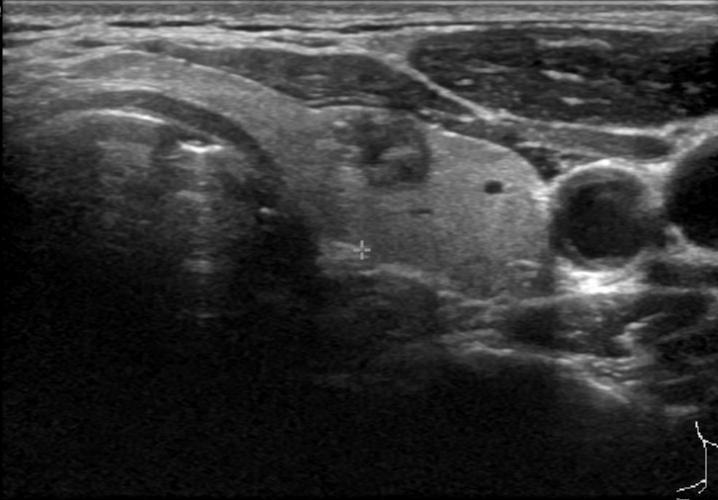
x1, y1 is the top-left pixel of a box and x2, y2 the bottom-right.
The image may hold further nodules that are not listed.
Still image from a thyroid ultrasound examination.
Ultrasound: A thyroid nodule is seen at (x1=317 y1=106 x2=442 y2=196).
Biopsy: Malignant.